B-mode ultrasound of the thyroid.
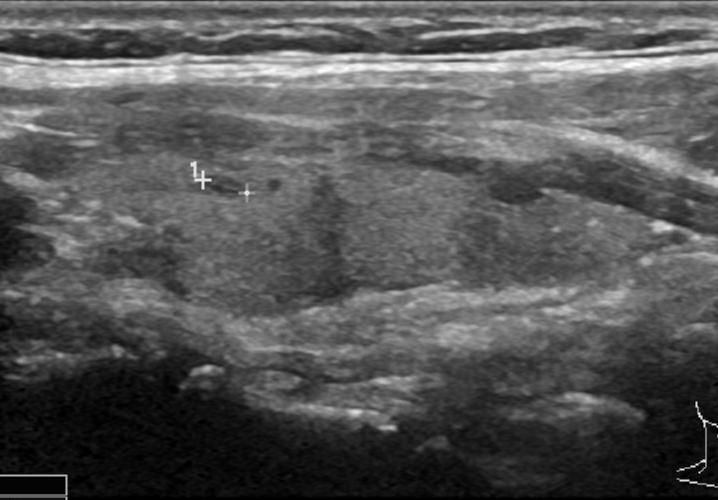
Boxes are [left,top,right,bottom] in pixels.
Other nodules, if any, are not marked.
A nodule lies at [208,169,242,196]. The biopsy-confirmed diagnosis is benign.